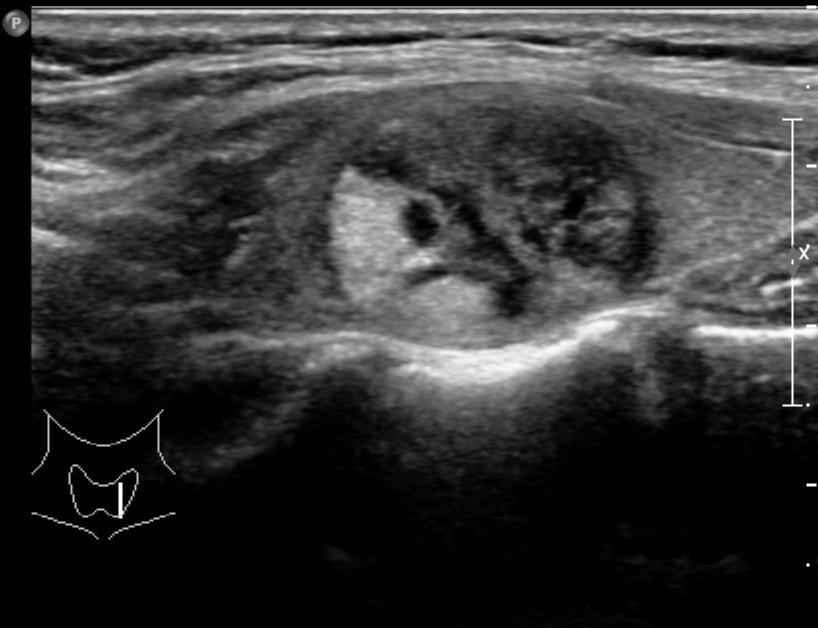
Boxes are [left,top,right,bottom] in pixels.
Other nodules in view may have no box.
Grey-scale thyroid ultrasound image.
Findings: Thyroid nodule at [314,92,665,356].
Pathology: Malignant nodule.